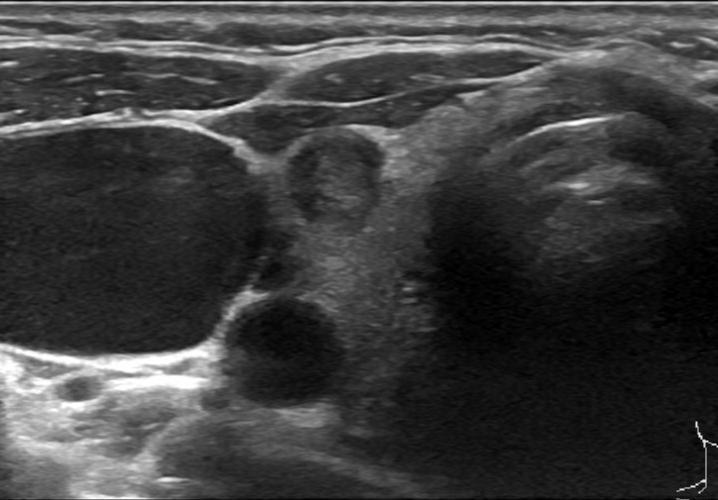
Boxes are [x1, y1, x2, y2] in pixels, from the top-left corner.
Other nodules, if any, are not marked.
Still image from a thyroid ultrasound examination.
FINDINGS
A nodule lies at [281, 123, 401, 239].
BIOPSY
Malignant.